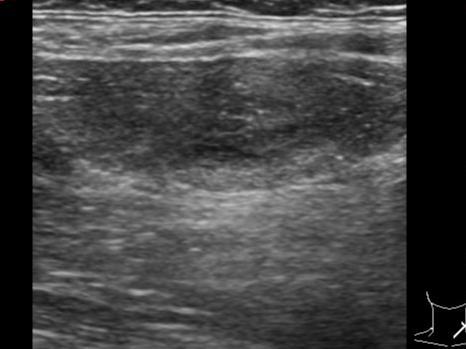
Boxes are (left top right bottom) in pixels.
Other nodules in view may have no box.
B-mode ultrasound of the thyroid.
Findings: Thyroid nodule at (45 50 407 191). Its width is about three quarters of the image's.
Pathology: Benign nodule.